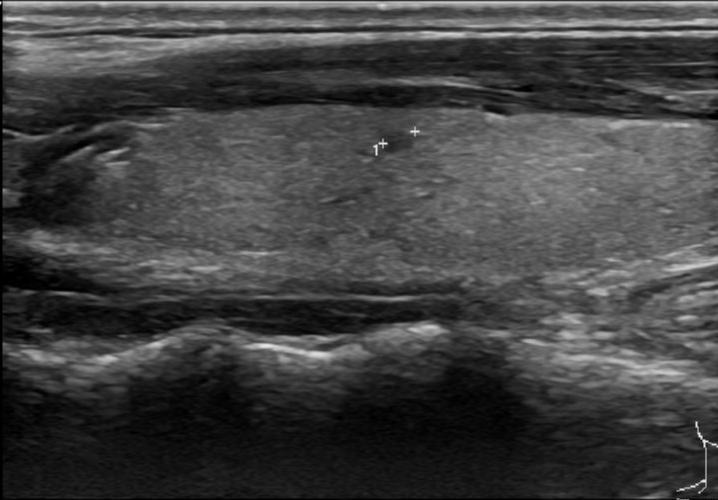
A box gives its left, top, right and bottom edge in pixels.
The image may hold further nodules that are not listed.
Neck ultrasound showing the thyroid, grey scale.
The nodule is at [382, 123, 413, 161]. Biopsy showed it to be benign.